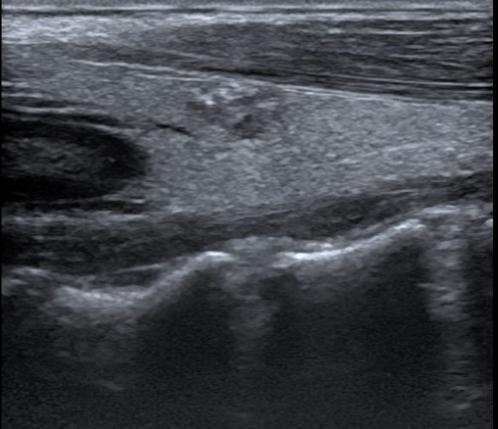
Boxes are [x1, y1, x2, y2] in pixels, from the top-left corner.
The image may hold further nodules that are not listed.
B-mode ultrasound of the thyroid.
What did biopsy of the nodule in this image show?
Malignant on biopsy.
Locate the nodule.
At [184, 77, 295, 136].